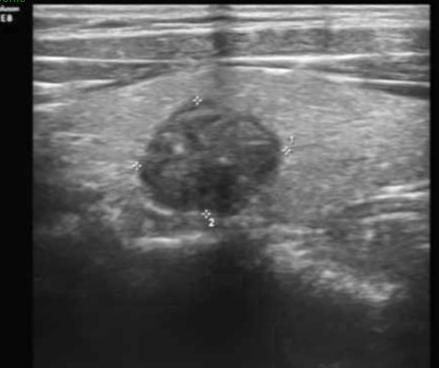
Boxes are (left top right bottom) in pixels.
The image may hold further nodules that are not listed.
Thyroid sonogram, B-mode.
Finding: Thyroid nodule at (136 99 281 220).
Outcome: Malignant nodule.